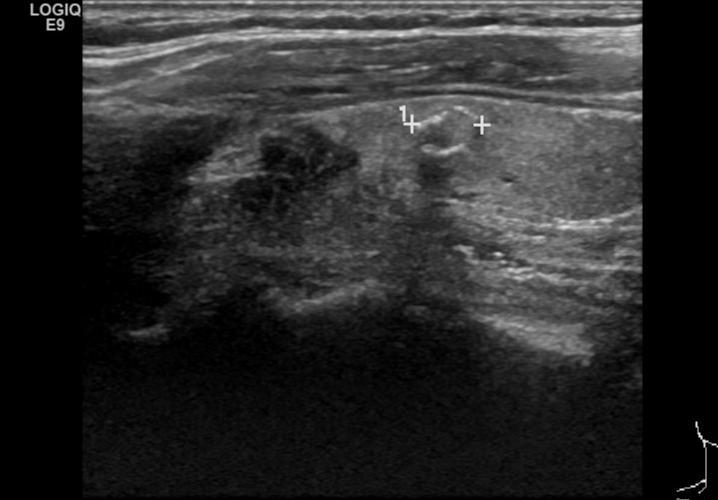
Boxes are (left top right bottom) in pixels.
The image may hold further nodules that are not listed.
Ultrasound of the thyroid gland, two-dimensional grey-scale view.
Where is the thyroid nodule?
(416 105 479 158)
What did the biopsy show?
Malignant.